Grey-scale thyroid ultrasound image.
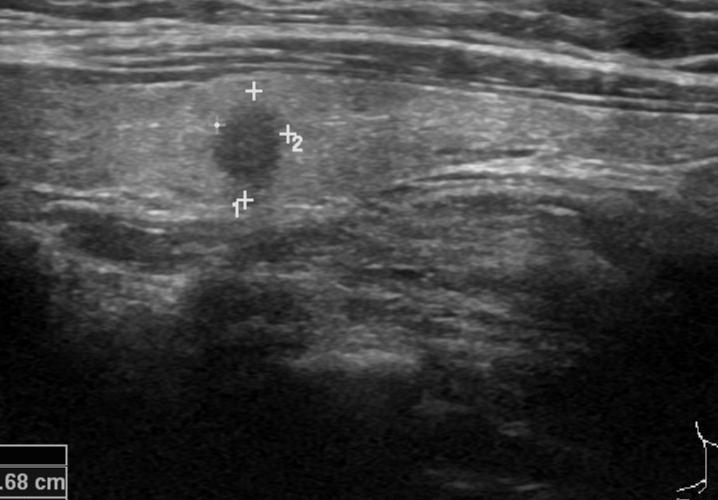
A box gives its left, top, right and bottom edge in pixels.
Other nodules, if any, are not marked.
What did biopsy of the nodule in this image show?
Malignant on biopsy.
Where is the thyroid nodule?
At [212, 98, 285, 188].